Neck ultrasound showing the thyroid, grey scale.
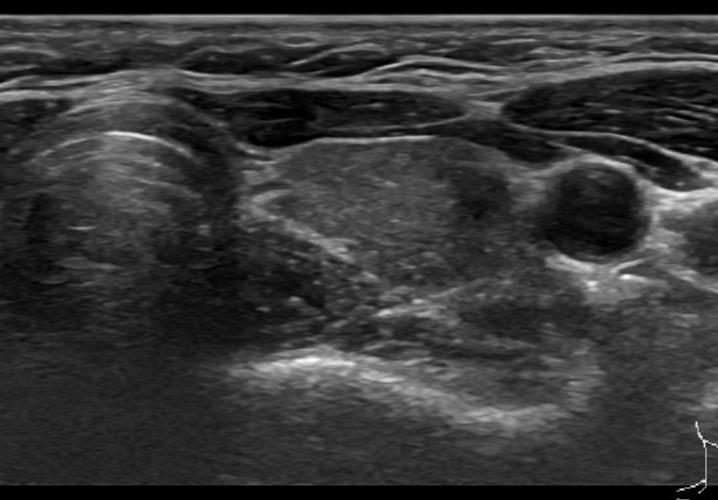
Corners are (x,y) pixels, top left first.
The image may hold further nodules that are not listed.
nodule box: (435,158) to (523,246)
biopsy: malignant